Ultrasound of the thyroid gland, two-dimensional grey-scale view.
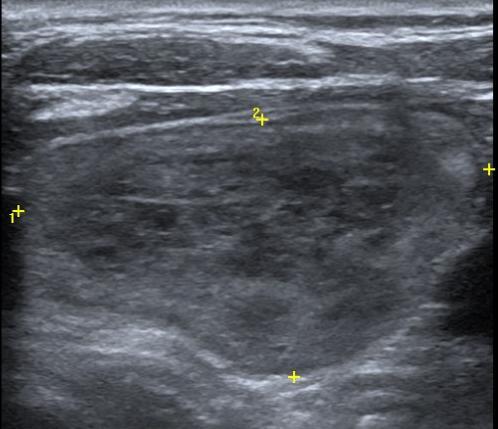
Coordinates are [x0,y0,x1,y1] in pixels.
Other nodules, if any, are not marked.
nodule box: [19,114,475,389]
biopsy: benign